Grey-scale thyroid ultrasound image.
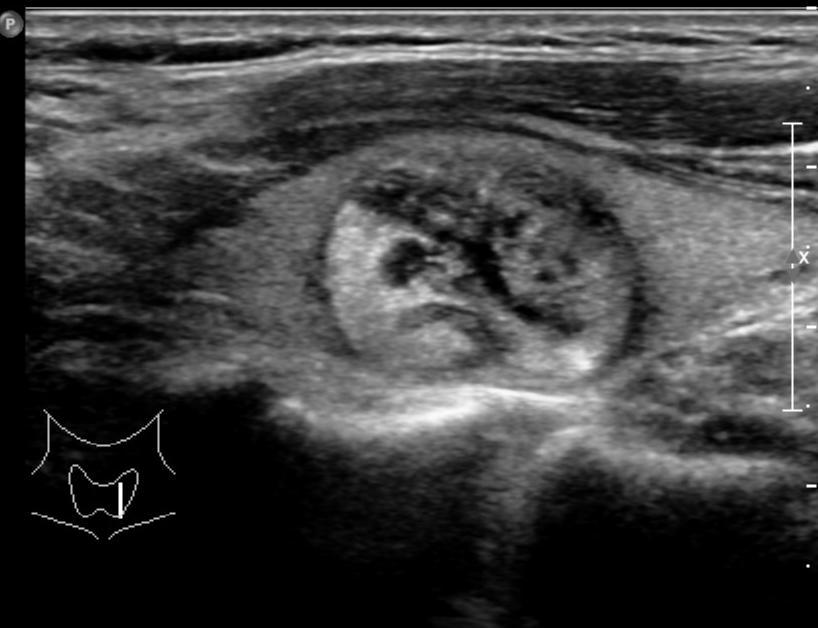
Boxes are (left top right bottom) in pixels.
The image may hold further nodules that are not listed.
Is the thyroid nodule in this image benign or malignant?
It was malignant on biopsy.
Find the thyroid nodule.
At (301 144 651 406).